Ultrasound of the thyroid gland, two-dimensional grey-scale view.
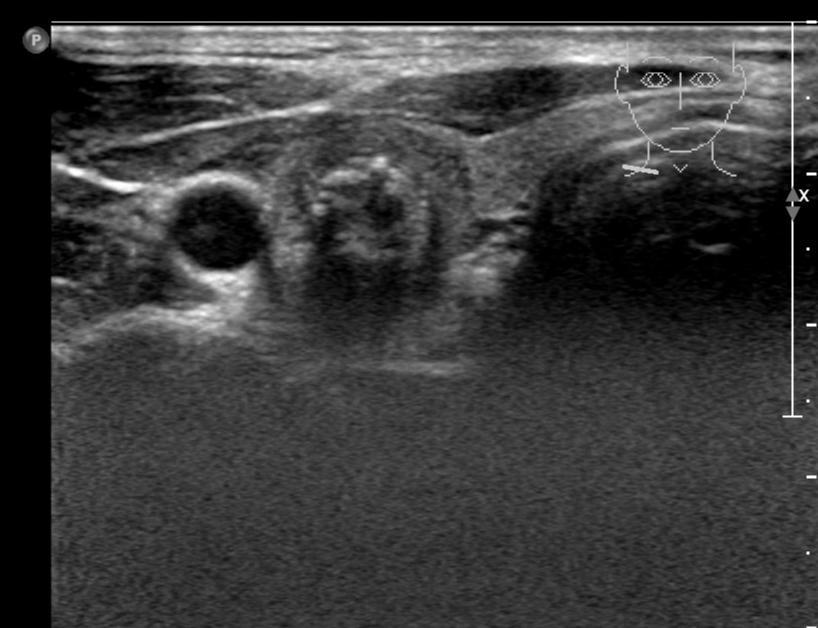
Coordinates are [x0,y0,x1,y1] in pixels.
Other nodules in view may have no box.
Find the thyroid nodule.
[263,110,479,335]
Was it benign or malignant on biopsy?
Biopsy showed a malignant nodule.